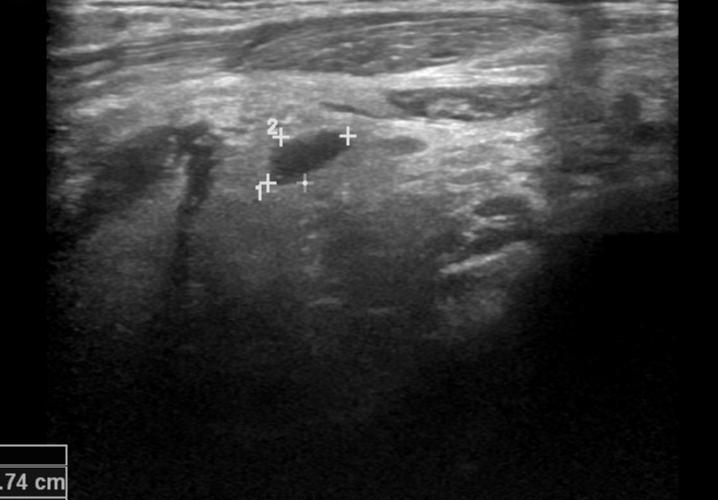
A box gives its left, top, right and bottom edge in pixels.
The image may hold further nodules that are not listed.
Ultrasound of the thyroid gland, two-dimensional grey-scale view.
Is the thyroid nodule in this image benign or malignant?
Biopsy showed a benign nodule.
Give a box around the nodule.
At [265, 135, 353, 192].